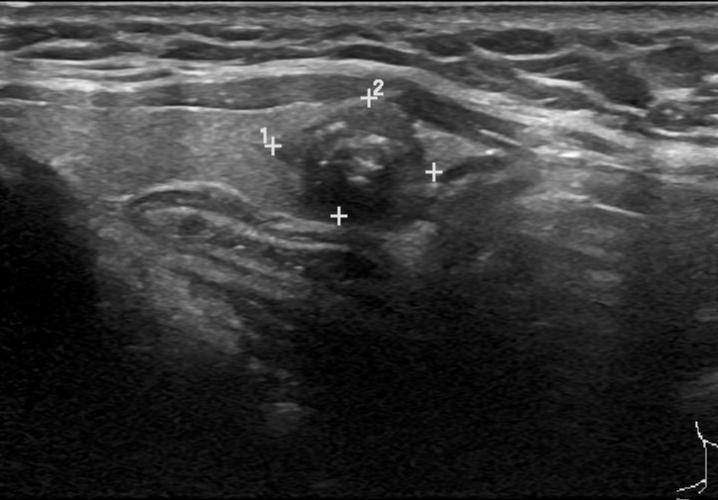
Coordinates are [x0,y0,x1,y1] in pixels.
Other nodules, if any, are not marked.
Still image from a thyroid ultrasound examination.
A thyroid nodule occupies [275,91,424,212]. Biopsy result: malignant.